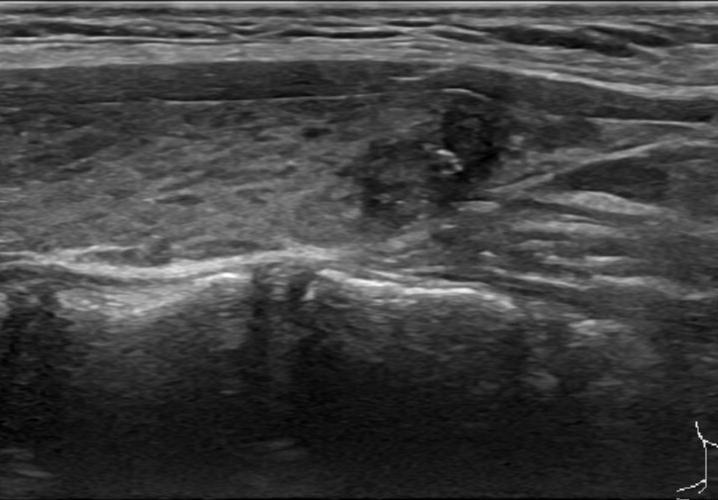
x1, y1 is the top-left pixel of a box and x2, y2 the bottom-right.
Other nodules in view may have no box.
B-mode ultrasound of the thyroid.
Nodule: (x1=346 y1=86 x2=530 y2=232)
Biopsy result: malignant